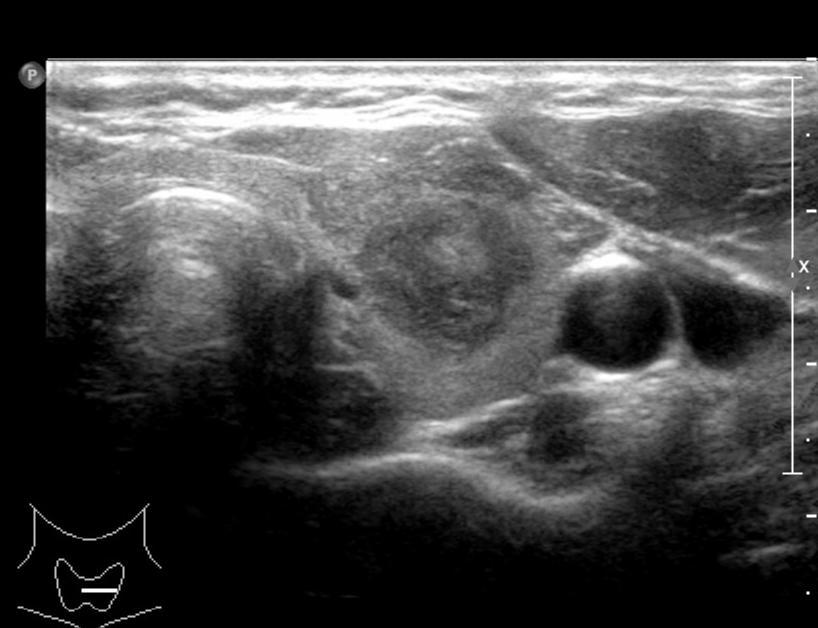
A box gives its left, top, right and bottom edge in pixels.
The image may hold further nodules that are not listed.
Thyroid sonogram, B-mode.
Ultrasound: A nodule lies at [340, 183, 536, 359]. It spans about a quarter of the image width.
Biopsy: Malignant.